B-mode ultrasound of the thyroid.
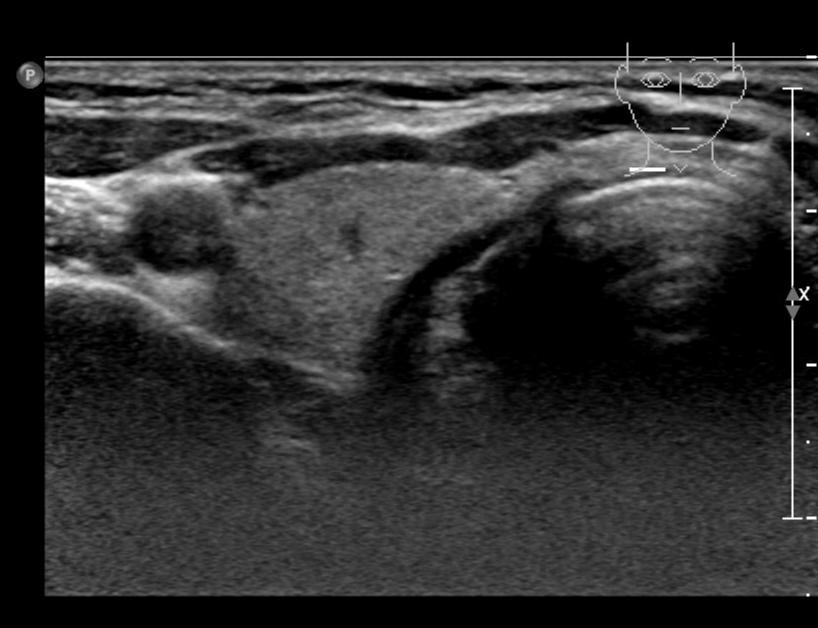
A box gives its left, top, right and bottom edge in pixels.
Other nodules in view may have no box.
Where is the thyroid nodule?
The nodule is at [327, 206, 375, 259].
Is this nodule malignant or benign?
Malignant.